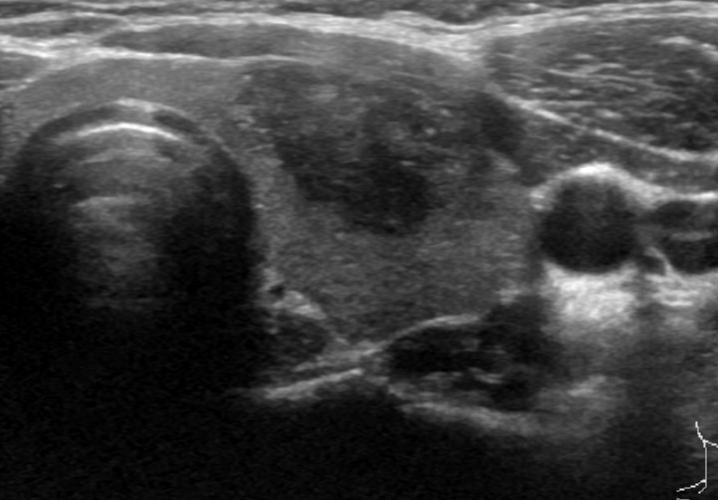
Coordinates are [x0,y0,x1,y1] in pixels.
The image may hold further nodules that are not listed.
This is a B-mode ultrasound image of the thyroid gland.
Ultrasound: A nodule lies at [235,45,489,244]. It spans about a third of the image width.
Biopsy: Malignant.